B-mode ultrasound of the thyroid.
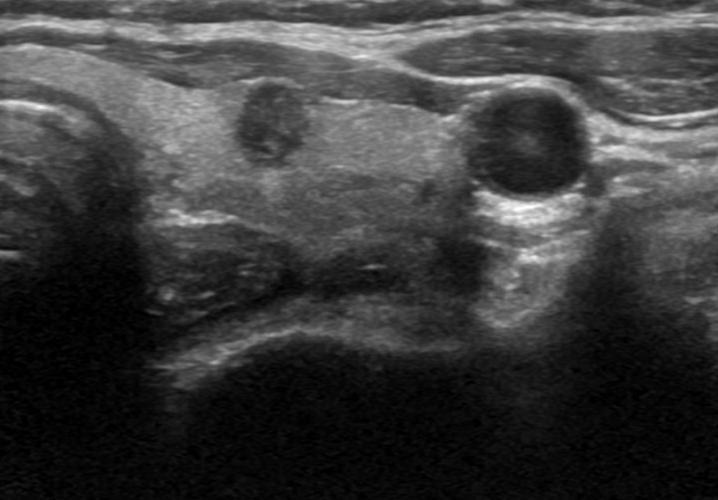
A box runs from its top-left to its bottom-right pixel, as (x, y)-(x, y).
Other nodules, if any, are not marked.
Ultrasound: A thyroid nodule occupies (228, 73)-(320, 176).
Biopsy: Malignant.